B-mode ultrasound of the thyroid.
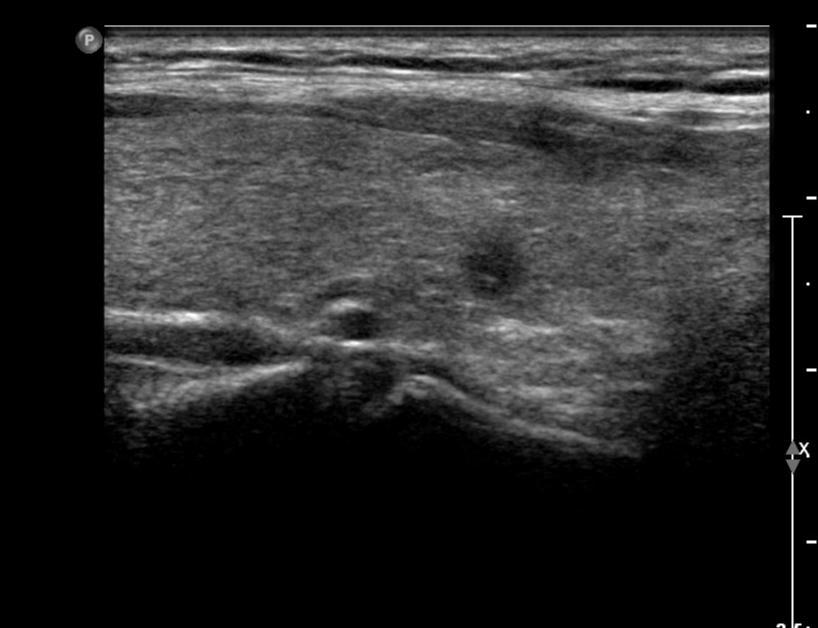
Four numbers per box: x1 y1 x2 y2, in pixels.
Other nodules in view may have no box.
Biopsy-proven malignant nodule at (455 228 537 319).